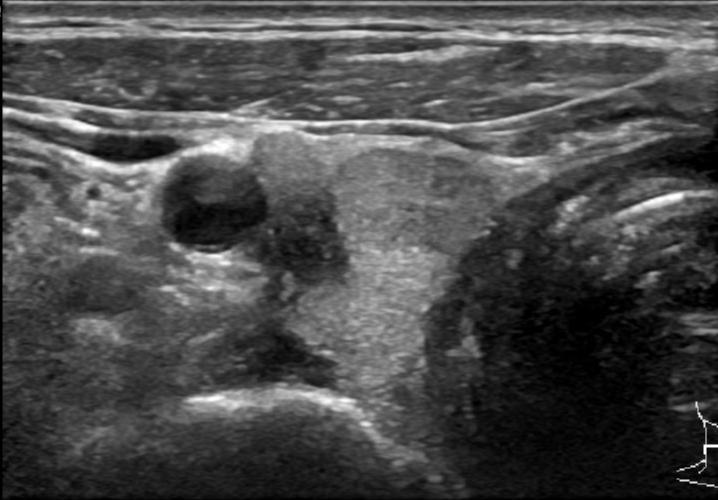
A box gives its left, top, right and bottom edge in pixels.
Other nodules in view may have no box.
Grey-scale thyroid ultrasound image.
Location: [260, 170, 354, 302]
Pathology: malignant